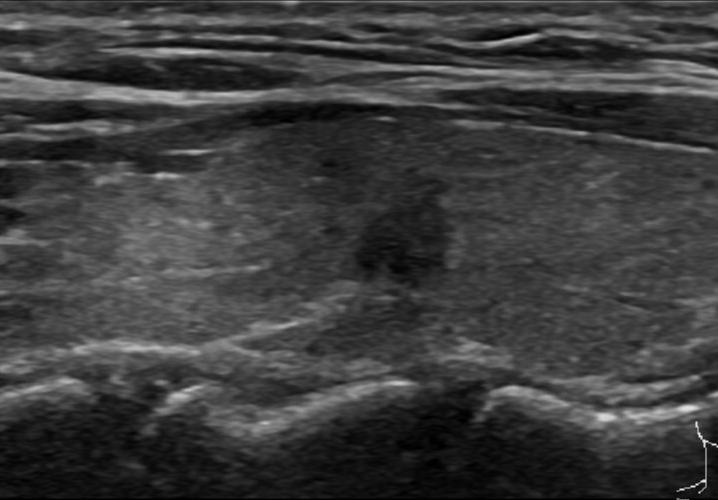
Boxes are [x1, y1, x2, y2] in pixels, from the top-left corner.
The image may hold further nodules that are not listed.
Grey-scale thyroid ultrasound image.
nodule box: [348, 180, 462, 304]
biopsy: malignant